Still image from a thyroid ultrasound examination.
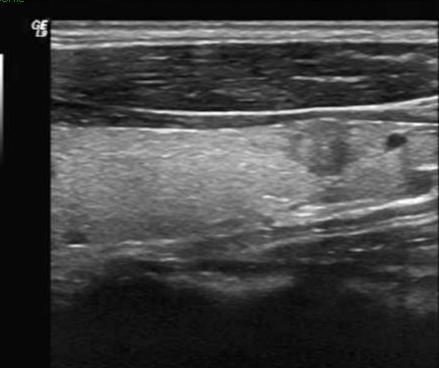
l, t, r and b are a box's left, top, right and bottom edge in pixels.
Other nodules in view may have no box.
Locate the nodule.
The nodule is at (l=285, t=113, r=358, b=185).
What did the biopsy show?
Malignant.